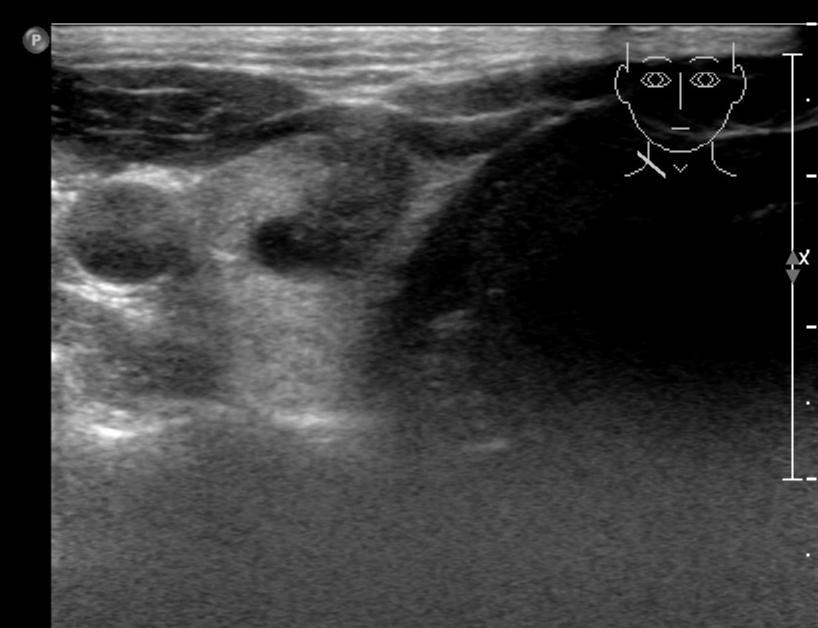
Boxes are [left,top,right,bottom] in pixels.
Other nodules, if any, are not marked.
Still image from a thyroid ultrasound examination.
Thyroid nodule at [236,136,435,287]. Its width is about a quarter of the image's. Biopsy showed it to be malignant.